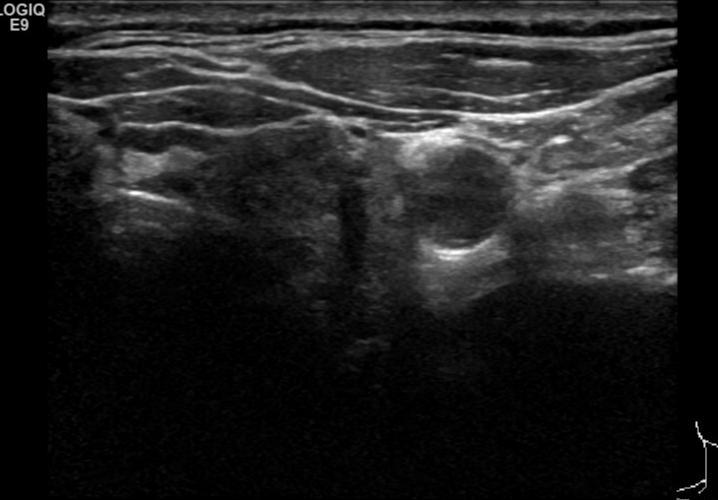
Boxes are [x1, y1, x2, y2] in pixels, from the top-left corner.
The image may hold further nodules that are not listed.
This is a B-mode ultrasound image of the thyroid gland.
{"nodules": [{"box": [323, 166, 380, 264]}], "biopsy": "benign"}